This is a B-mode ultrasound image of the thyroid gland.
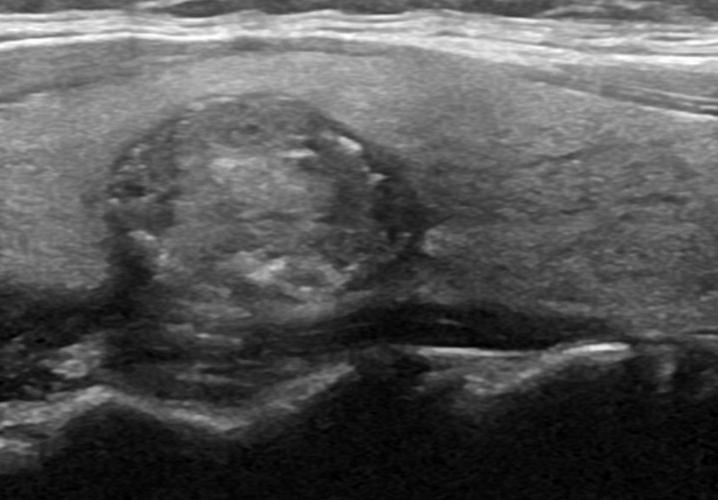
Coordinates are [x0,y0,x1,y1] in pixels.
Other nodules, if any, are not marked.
FINDINGS
A nodule lies at [100,78,436,315].
BIOPSY
Malignant.